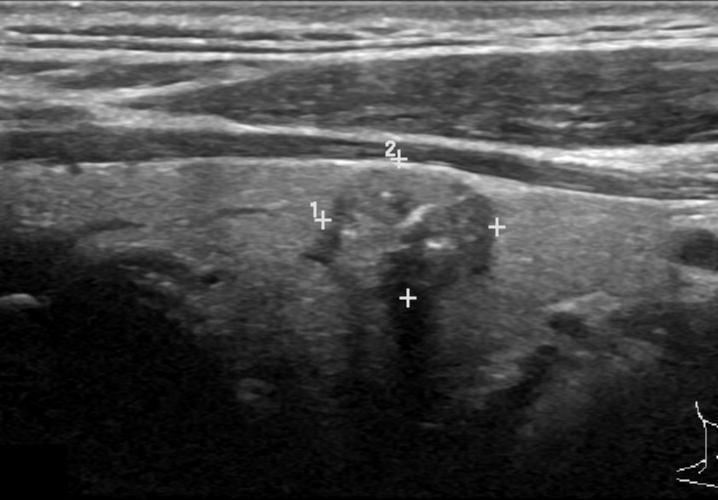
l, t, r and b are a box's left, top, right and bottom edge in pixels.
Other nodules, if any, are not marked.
Still image from a thyroid ultrasound examination.
There is a thyroid nodule at (l=304, t=159, r=495, b=297). It spans about a quarter of the image width. Biopsy result: malignant.